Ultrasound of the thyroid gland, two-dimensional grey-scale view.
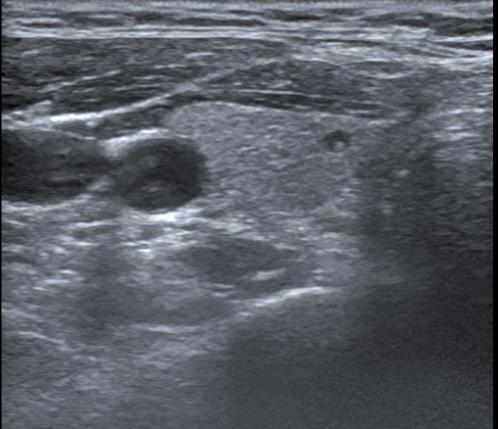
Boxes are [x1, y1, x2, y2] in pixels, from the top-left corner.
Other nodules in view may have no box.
{"nodules": [{"box": [316, 127, 355, 155]}], "biopsy": "benign"}